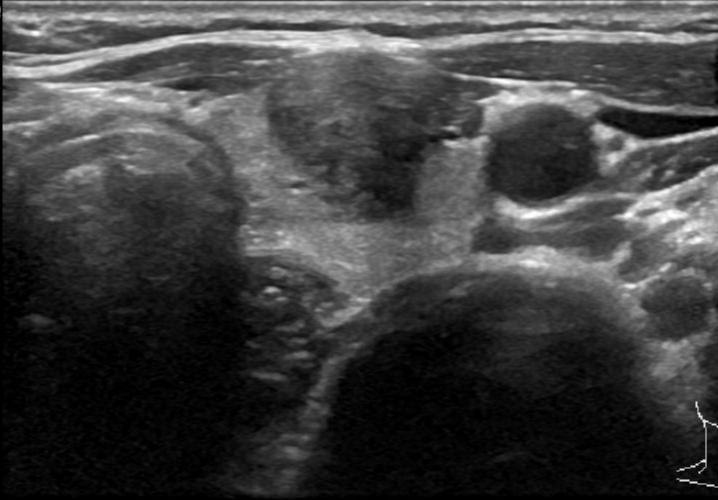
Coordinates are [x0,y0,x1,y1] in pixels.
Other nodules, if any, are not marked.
B-mode ultrasound of the thyroid.
There is a thyroid nodule at [257,46,489,234]. The biopsy-confirmed diagnosis is malignant.